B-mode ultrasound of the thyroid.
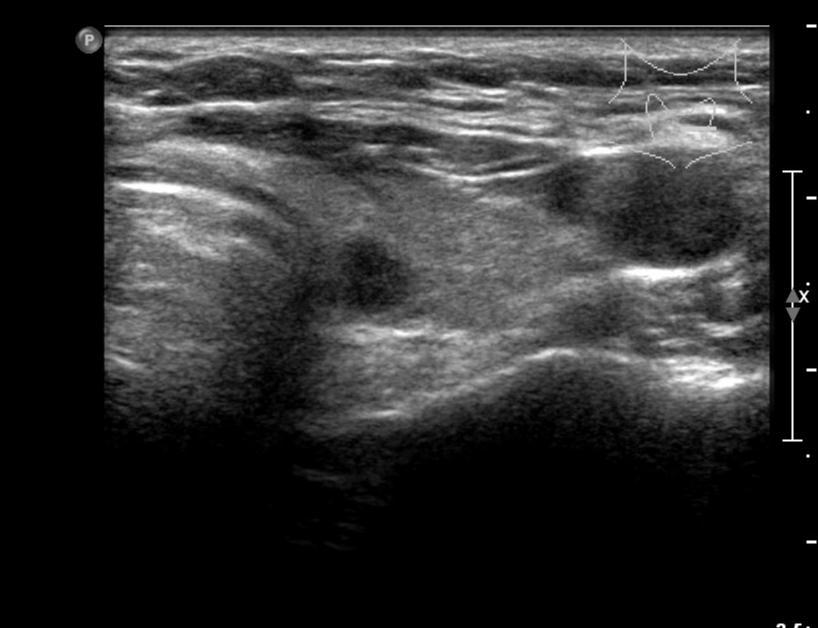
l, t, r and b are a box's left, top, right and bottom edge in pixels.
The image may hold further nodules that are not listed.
Biopsy-proven malignant nodule at (l=331, t=224, r=421, b=320).